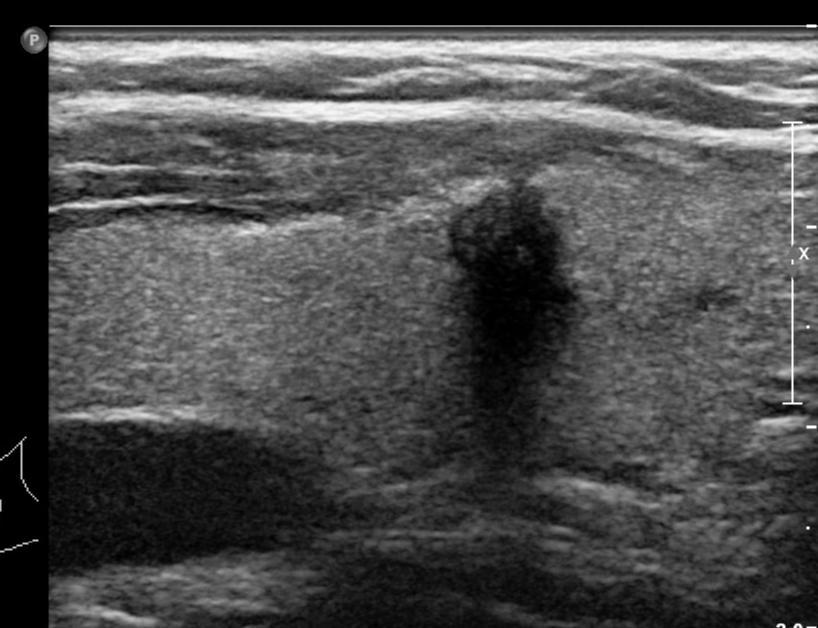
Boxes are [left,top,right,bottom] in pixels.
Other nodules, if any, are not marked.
Grey-scale thyroid ultrasound image.
{"nodules": [{"box": [436,163,607,386]}], "biopsy": "malignant"}